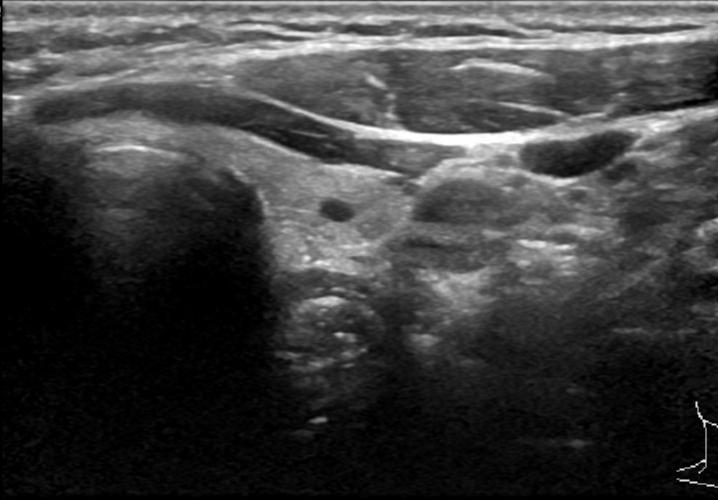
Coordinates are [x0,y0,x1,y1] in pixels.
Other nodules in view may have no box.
B-mode ultrasound of the thyroid.
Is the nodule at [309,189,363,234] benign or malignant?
Benign.